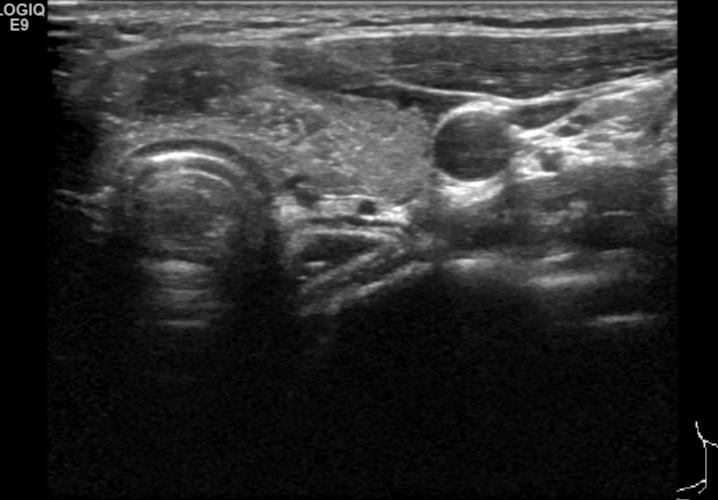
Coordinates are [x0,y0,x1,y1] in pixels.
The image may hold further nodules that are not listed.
Thyroid sonogram, B-mode.
Location: [100,38,374,181]
Pathology: malignant